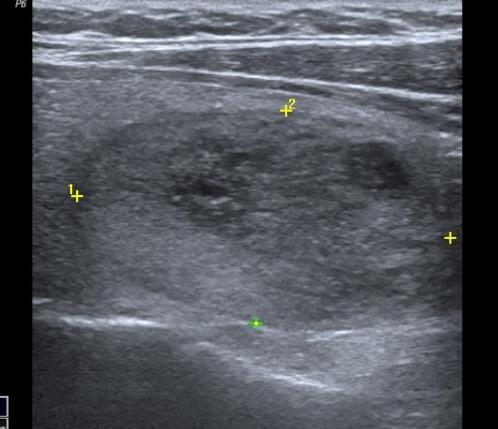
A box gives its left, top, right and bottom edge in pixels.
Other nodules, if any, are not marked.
Thyroid sonogram, B-mode.
Finding: A nodule lies at [79, 106, 448, 328].
Outcome: Benign.